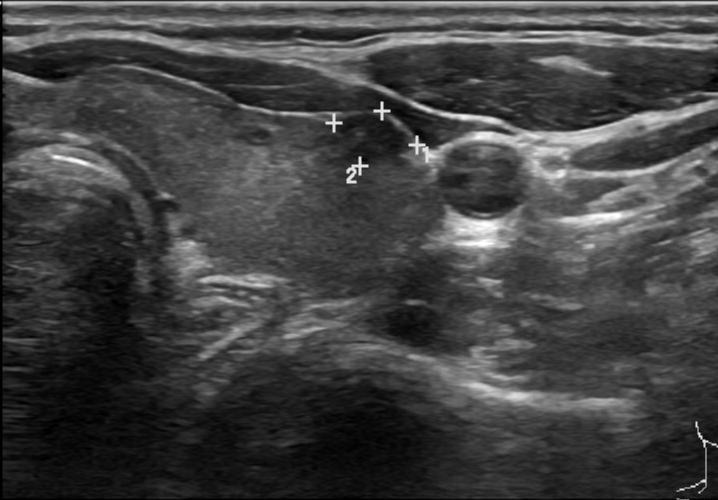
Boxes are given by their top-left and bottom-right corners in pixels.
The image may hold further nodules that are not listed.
B-mode ultrasound of the thyroid.
There is a thyroid nodule at (333,107) to (409,164). Biopsy showed it to be malignant.